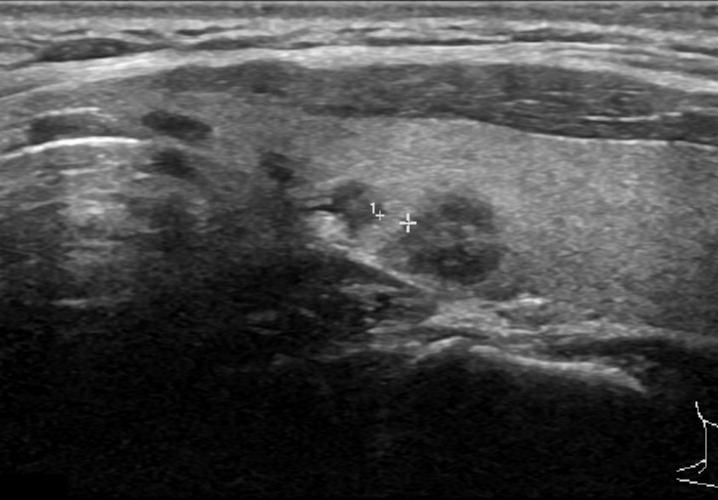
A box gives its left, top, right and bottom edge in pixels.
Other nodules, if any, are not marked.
Thyroid sonogram, B-mode.
Ultrasound: A nodule lies at [333, 180, 379, 243].
Biopsy: Malignant.